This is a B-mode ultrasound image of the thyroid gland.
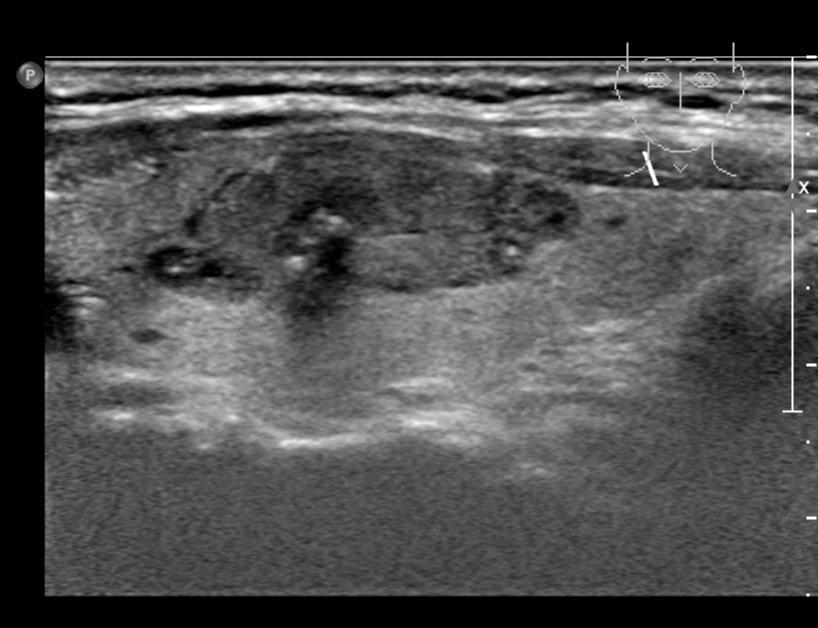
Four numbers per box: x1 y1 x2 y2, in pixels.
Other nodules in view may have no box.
Location: (147 130 585 306)
Pathology: malignant